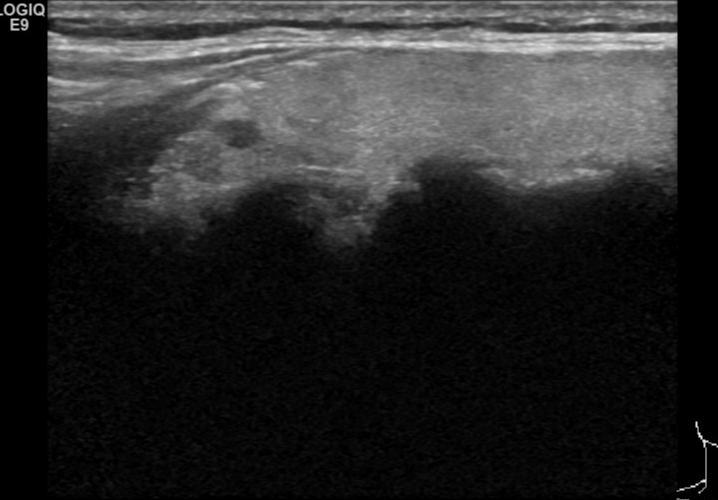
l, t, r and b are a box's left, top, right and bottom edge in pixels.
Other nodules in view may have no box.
This is a B-mode ultrasound image of the thyroid gland.
A thyroid nodule is seen at (l=209, t=111, r=272, b=152). Benign on biopsy.